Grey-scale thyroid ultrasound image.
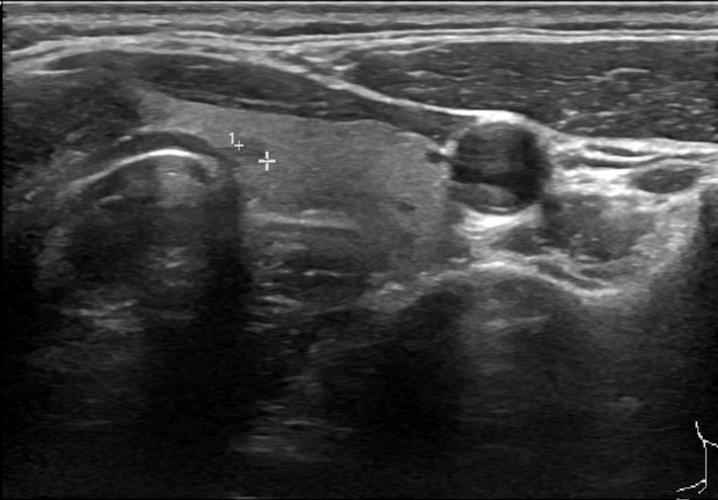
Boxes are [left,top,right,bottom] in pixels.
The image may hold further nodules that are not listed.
Ultrasound: Thyroid nodule at [241,134,265,168].
Biopsy: Benign.